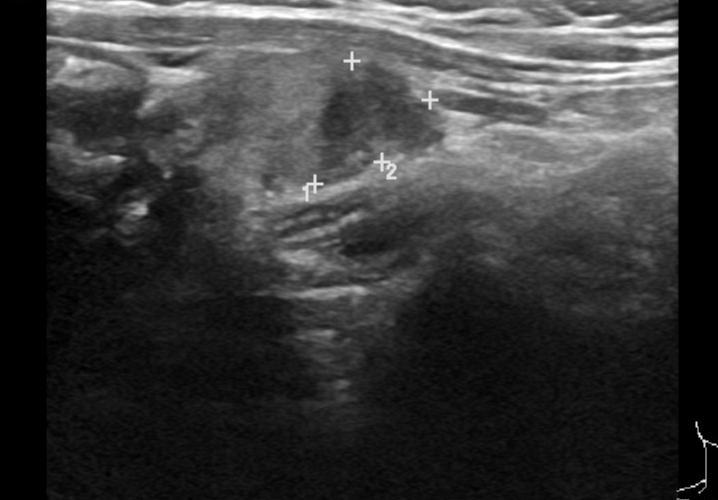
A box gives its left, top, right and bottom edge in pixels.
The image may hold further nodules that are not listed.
Still image from a thyroid ultrasound examination.
Biopsy result: benign
Nodule: [307, 58, 436, 192]